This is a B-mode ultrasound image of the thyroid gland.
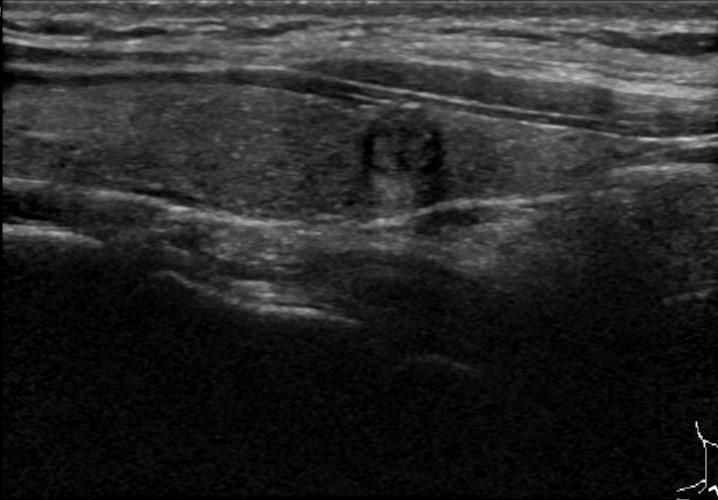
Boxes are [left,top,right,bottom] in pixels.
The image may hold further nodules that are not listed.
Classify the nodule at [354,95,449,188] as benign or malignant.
Malignant on biopsy.